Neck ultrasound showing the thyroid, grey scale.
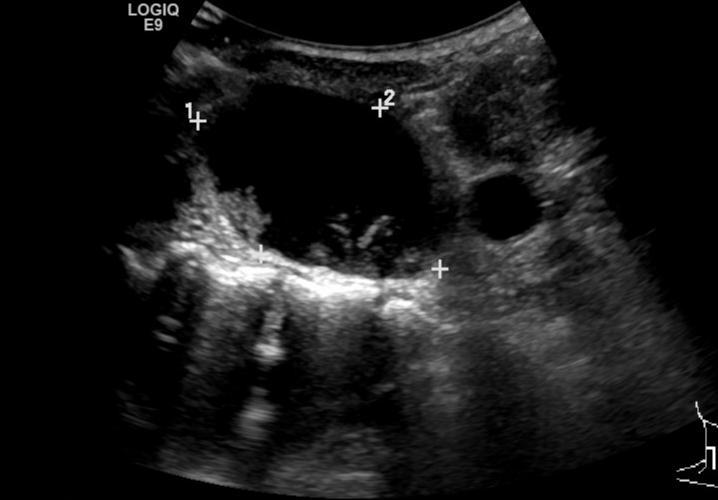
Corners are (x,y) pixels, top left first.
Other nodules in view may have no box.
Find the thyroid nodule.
At (198,80) to (441,274).
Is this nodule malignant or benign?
Biopsy showed a benign nodule.